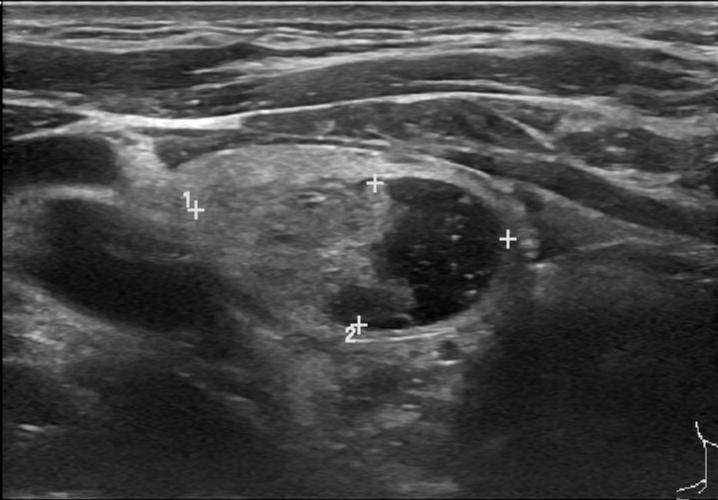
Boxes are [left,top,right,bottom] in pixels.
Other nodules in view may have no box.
Ultrasound of the thyroid gland, two-dimensional grey-scale view.
There is a thyroid nodule at [203,164,506,335]. Biopsy confirmed a benign nodule.